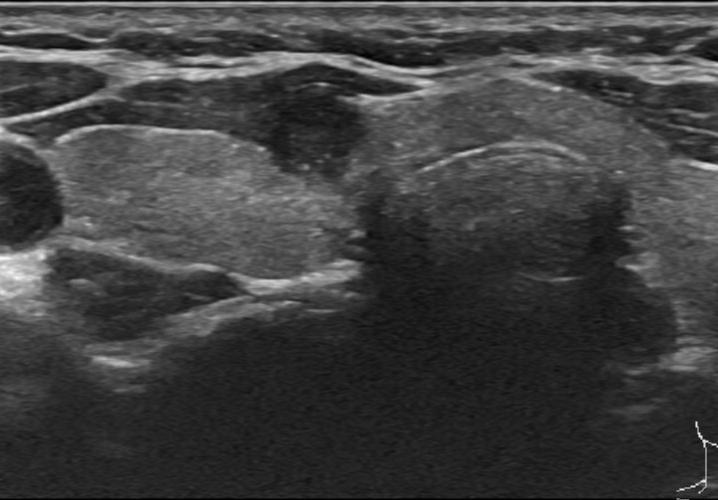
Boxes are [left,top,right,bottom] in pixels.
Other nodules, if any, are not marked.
Grey-scale thyroid ultrasound image.
{"nodules": [{"box": [245,85,372,183]}], "biopsy": "malignant"}